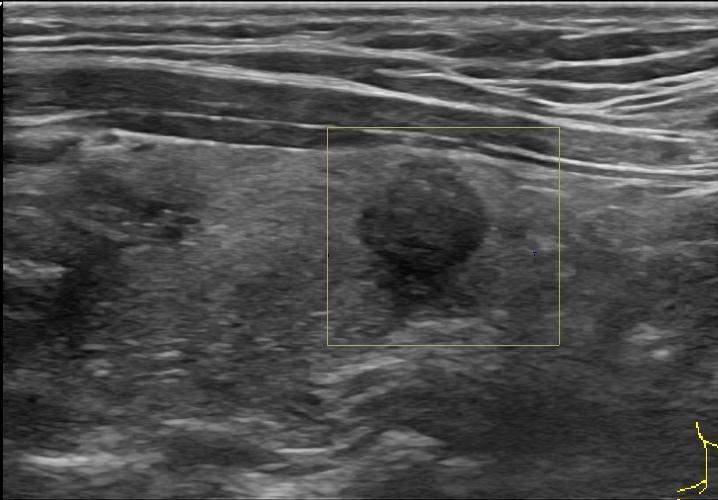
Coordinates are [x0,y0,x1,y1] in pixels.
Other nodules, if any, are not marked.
B-mode ultrasound of the thyroid.
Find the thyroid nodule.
[345,148,500,327]
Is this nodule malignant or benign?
Biopsy showed a malignant nodule.